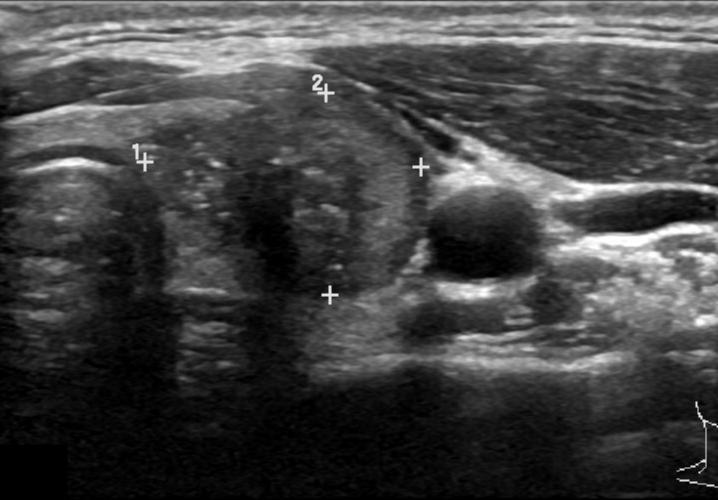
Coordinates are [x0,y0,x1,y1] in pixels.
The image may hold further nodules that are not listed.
B-mode ultrasound of the thyroid.
Biopsy-proven malignant nodule at [143,91,430,297].